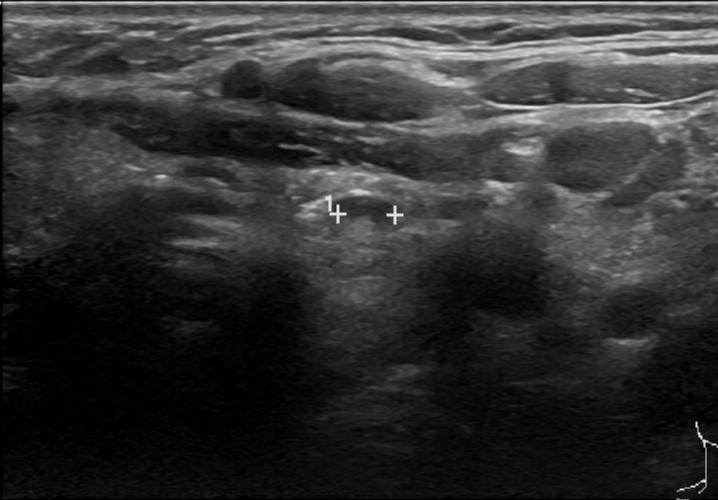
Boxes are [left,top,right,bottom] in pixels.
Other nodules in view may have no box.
Thyroid sonogram, B-mode.
Location: [341,190,390,227]
Pathology: benign